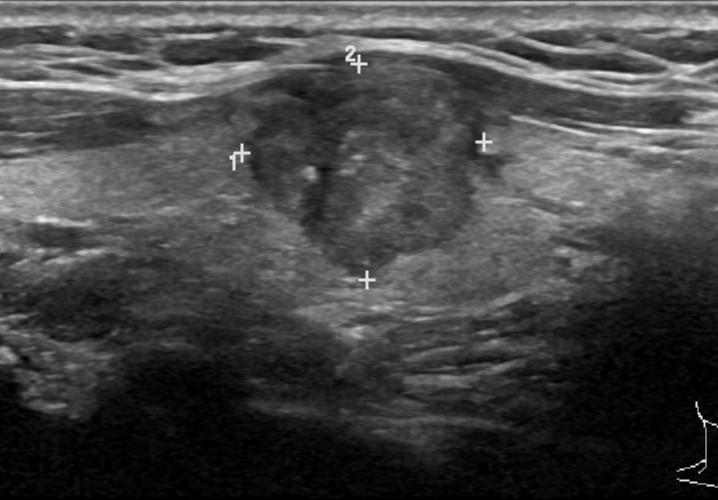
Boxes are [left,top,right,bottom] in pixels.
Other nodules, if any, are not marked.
B-mode ultrasound of the thyroid.
nodule box: [251,62,472,272]
biopsy: malignant